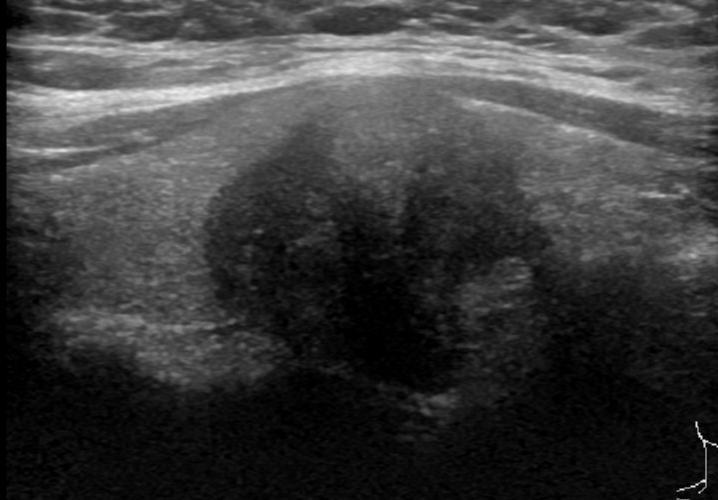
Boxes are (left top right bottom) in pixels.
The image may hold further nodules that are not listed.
This is a B-mode ultrasound image of the thyroid gland.
Location: (191 70 558 385)
Pathology: malignant